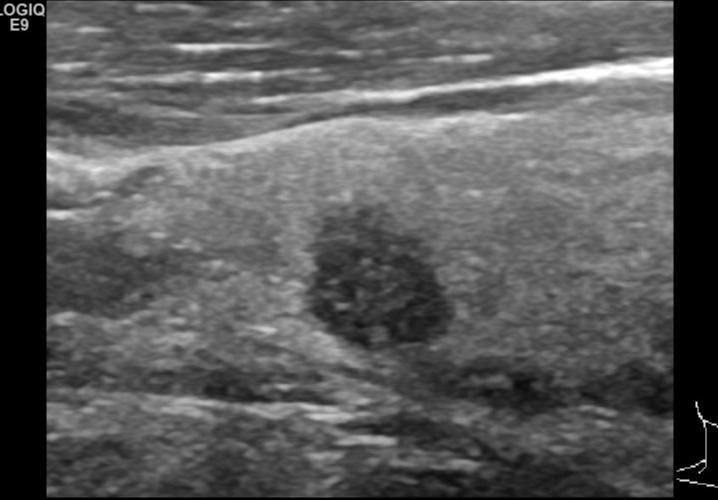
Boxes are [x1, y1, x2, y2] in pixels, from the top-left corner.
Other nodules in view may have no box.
B-mode thyroid ultrasound.
Nodule: [297, 208, 469, 360]
Biopsy result: malignant